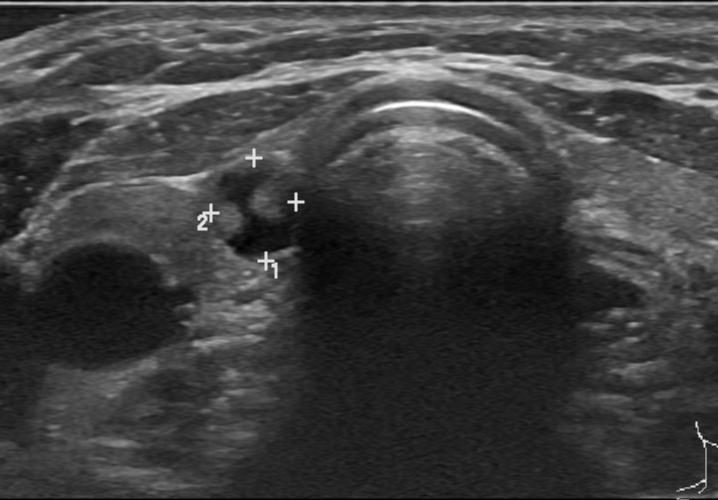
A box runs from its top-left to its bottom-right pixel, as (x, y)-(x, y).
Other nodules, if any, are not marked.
This is a B-mode ultrasound image of the thyroid gland.
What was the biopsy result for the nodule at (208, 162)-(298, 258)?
Biopsy showed a benign nodule.